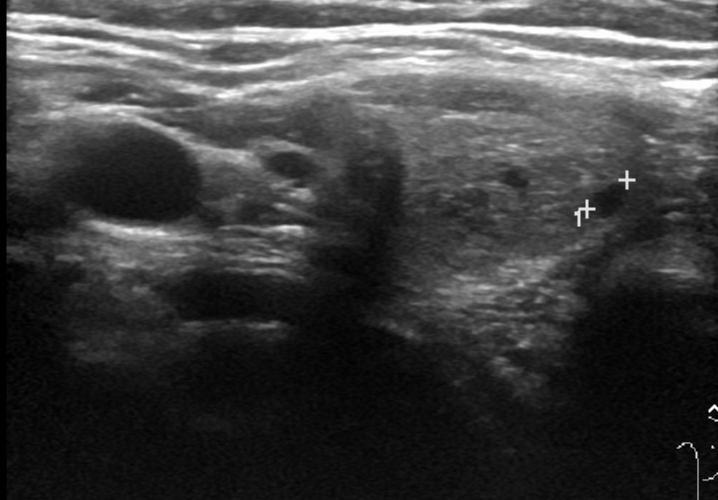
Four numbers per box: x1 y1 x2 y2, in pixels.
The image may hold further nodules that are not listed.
B-mode ultrasound of the thyroid.
There is a thyroid nodule at (588 173 623 225). Benign on biopsy.